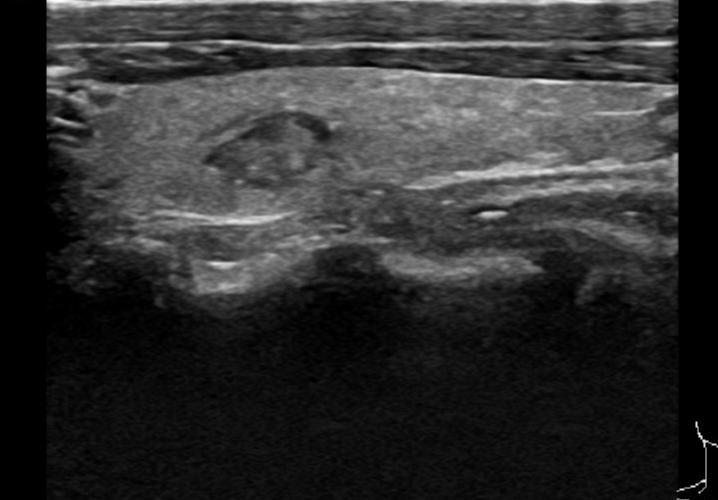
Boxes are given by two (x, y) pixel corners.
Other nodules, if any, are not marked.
This is a B-mode ultrasound image of the thyroid gland.
Malignant nodule (biopsy-confirmed): (205, 105)-(333, 198). It spans about a sixth of the image width.